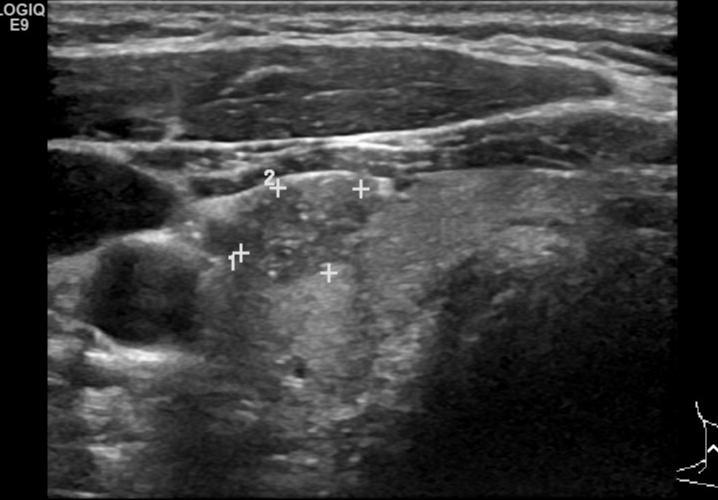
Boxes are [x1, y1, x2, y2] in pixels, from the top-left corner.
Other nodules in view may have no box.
Still image from a thyroid ultrasound examination.
Finding: The nodule is at [233, 179, 368, 294].
Outcome: Malignant nodule.